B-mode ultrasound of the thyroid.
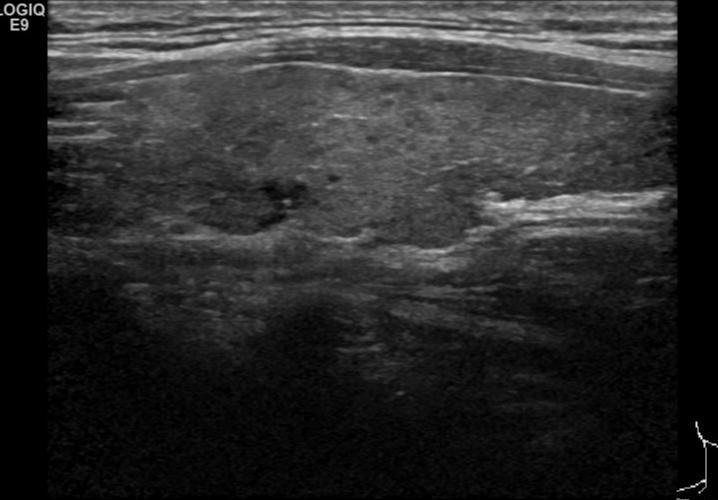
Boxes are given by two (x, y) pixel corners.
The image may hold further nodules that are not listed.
Biopsy-proven benign nodule at (255, 168)-(320, 218).